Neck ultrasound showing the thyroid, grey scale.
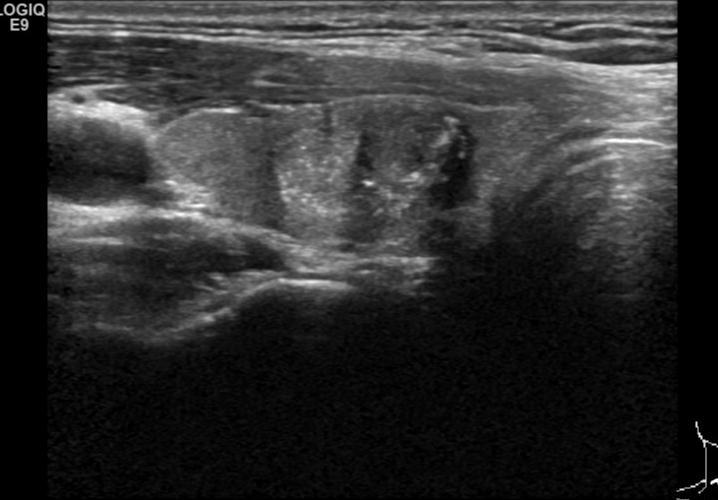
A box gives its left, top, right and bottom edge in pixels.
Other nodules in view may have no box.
FINDINGS
A nodule lies at [261, 99, 488, 242]. Its width is about a third of the image's.
BIOPSY
Malignant nodule.